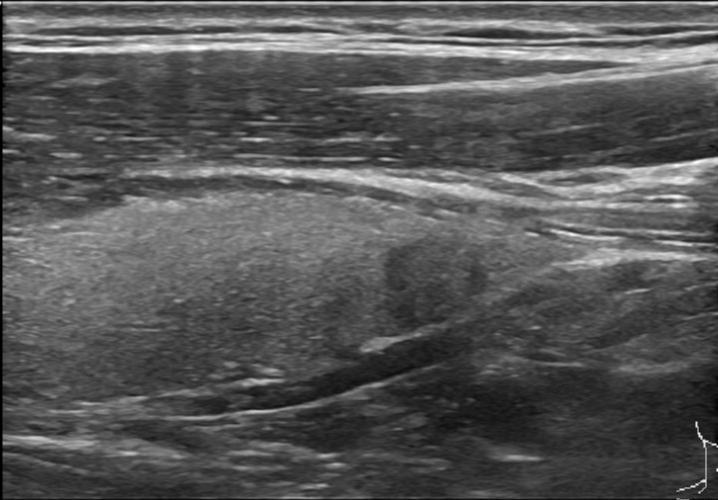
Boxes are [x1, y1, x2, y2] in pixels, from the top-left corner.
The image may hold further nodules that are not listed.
Thyroid sonogram, B-mode.
{"nodules": [{"box": [369, 220, 502, 331]}], "biopsy": "malignant"}